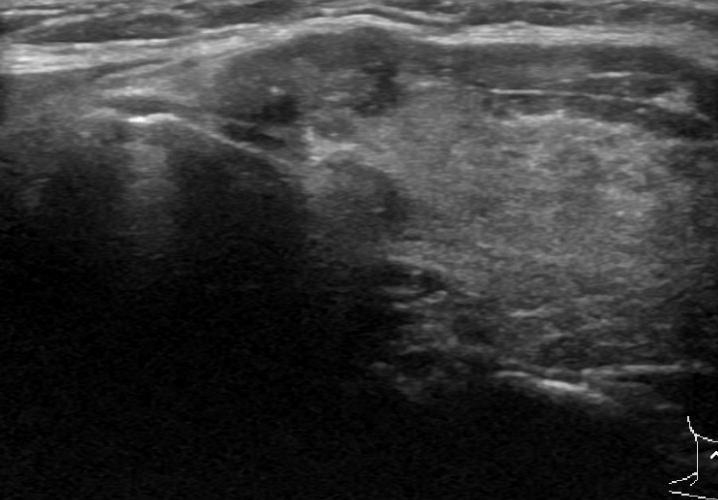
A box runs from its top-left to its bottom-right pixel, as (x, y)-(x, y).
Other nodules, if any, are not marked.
Still image from a thyroid ultrasound examination.
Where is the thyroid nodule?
(198, 21)-(416, 152)
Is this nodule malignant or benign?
Biopsy showed a malignant nodule.